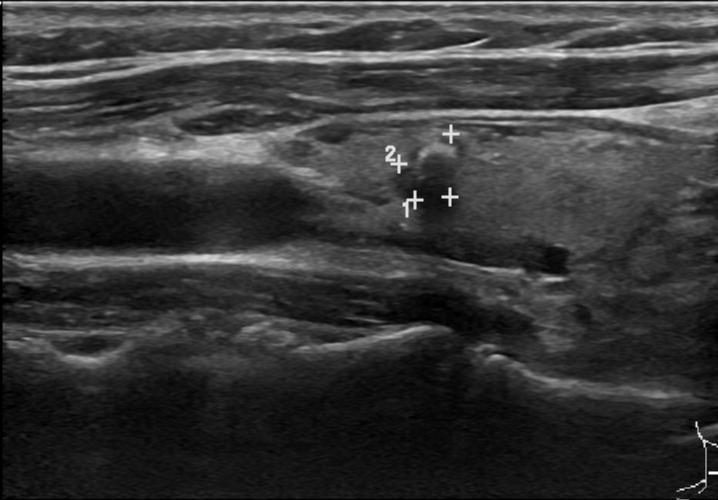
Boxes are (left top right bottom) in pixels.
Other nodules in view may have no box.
This is a B-mode ultrasound image of the thyroid gland.
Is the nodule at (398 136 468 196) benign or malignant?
Malignant.